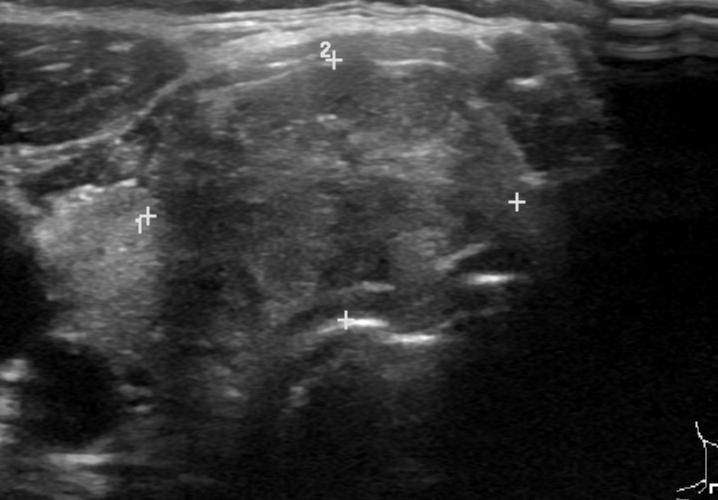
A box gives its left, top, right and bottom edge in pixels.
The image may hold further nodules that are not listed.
B-mode thyroid ultrasound.
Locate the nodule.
At [153, 54, 515, 317].
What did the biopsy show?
Malignant on biopsy.